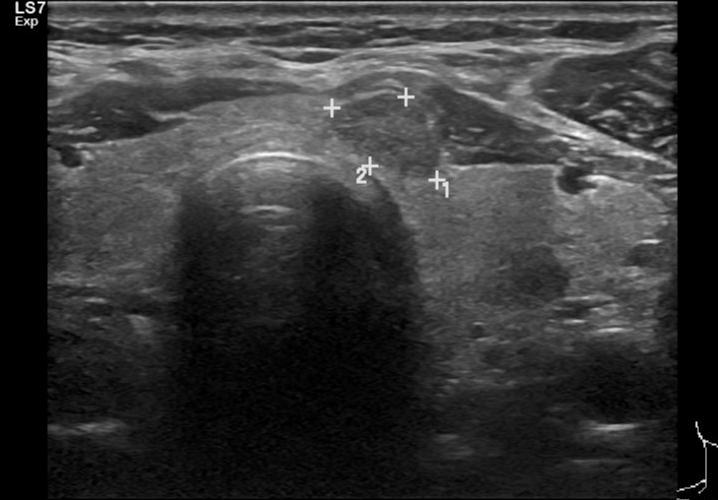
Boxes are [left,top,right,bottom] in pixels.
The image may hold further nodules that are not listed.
Ultrasound of the thyroid gland, two-dimensional grey-scale view.
A thyroid nodule is seen at [330,89,438,182]. Biopsy showed it to be benign.